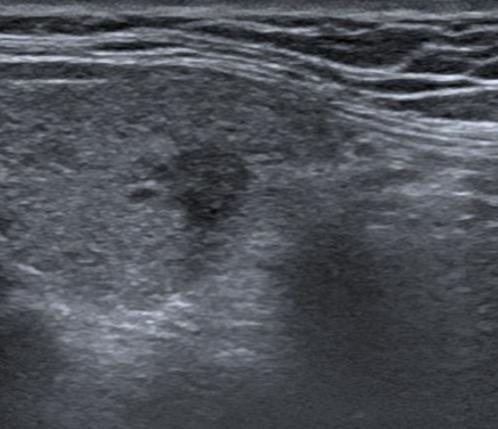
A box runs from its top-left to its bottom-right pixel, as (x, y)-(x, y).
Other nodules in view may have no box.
Ultrasound of the thyroid gland, two-dimensional grey-scale view.
The nodule is at (144, 138)-(264, 236). Biopsy confirmed a malignant nodule.